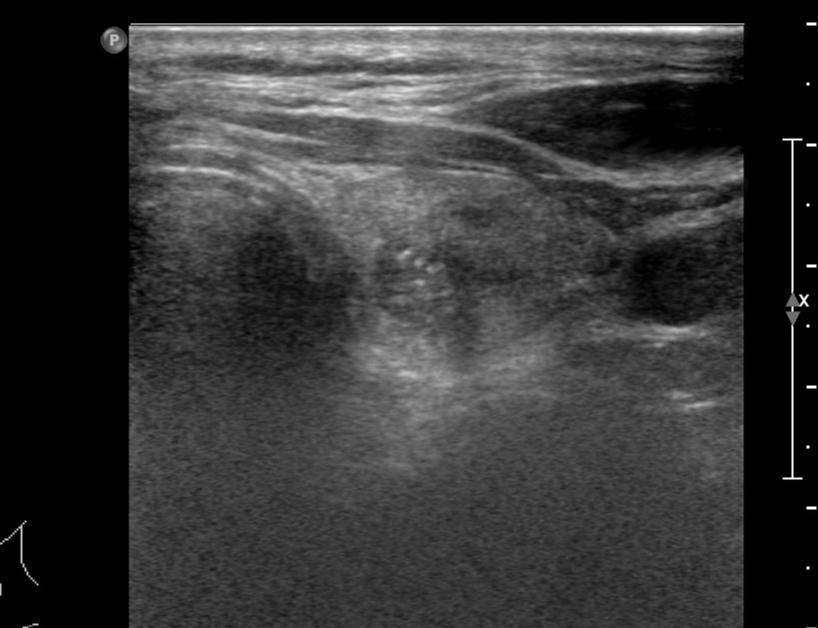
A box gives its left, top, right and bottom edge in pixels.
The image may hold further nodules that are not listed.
Still image from a thyroid ultrasound examination.
At [365, 231, 466, 333] there is a thyroid nodule that proved malignant on biopsy.